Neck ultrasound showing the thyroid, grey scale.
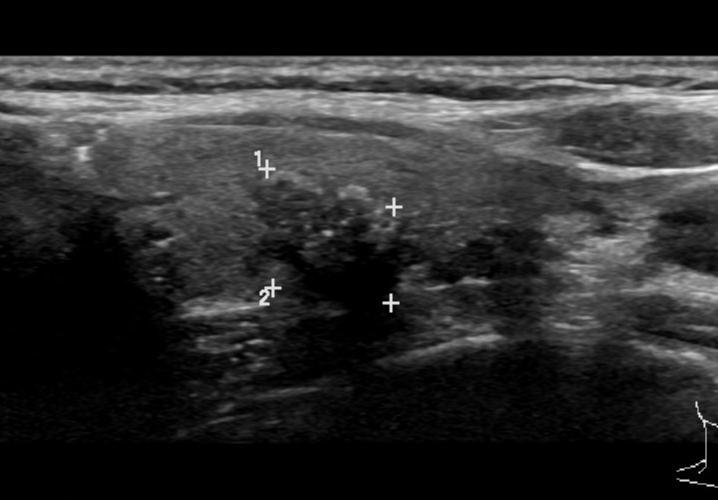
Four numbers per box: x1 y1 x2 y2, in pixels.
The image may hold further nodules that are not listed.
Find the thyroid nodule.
(256 168 394 302)
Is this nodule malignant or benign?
Malignant.